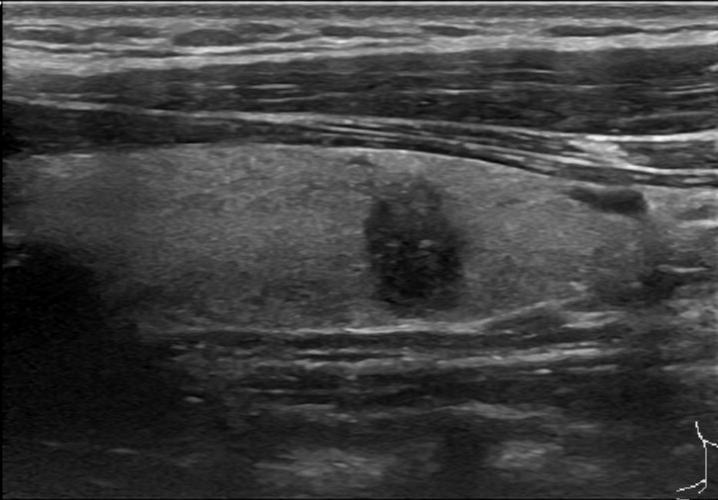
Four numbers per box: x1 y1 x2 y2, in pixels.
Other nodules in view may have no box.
B-mode ultrasound of the thyroid.
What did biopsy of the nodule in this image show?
Biopsy showed a malignant nodule.
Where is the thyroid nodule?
The nodule is at (355 175 475 319).